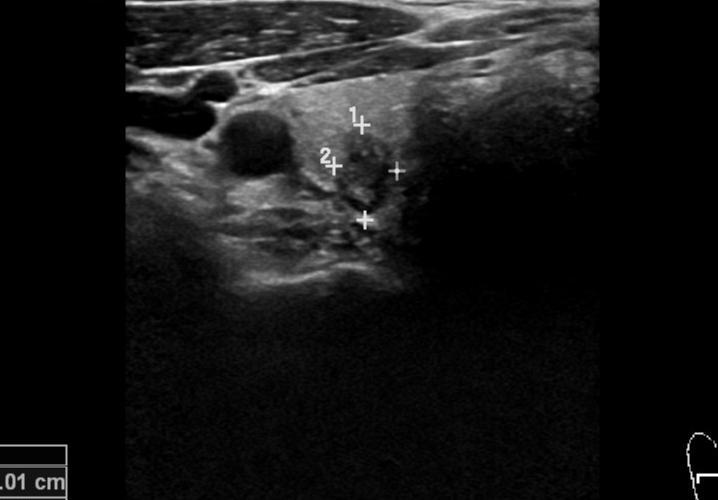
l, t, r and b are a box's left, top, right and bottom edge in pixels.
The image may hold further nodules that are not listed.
Thyroid sonogram, B-mode.
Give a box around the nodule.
(l=336, t=127, r=394, b=212)
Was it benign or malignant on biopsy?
Malignant on biopsy.